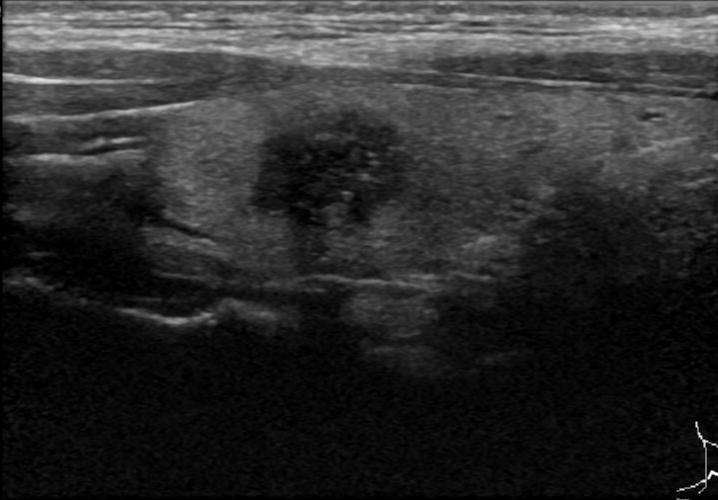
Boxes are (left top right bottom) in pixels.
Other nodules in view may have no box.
Grey-scale thyroid ultrasound image.
A thyroid nodule is seen at (240 101 417 253). Biopsy result: malignant.